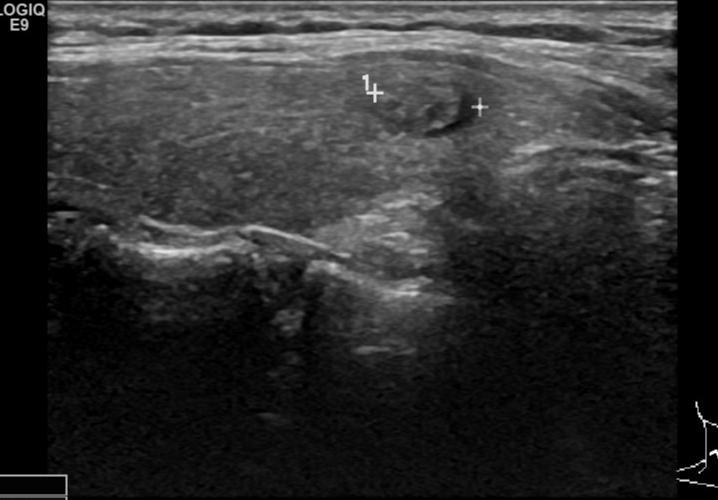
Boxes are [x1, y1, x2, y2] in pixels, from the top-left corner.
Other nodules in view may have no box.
Neck ultrasound showing the thyroid, grey scale.
Biopsy-proven benign nodule at [380, 69, 473, 143]. It spans about an eighth of the image width.